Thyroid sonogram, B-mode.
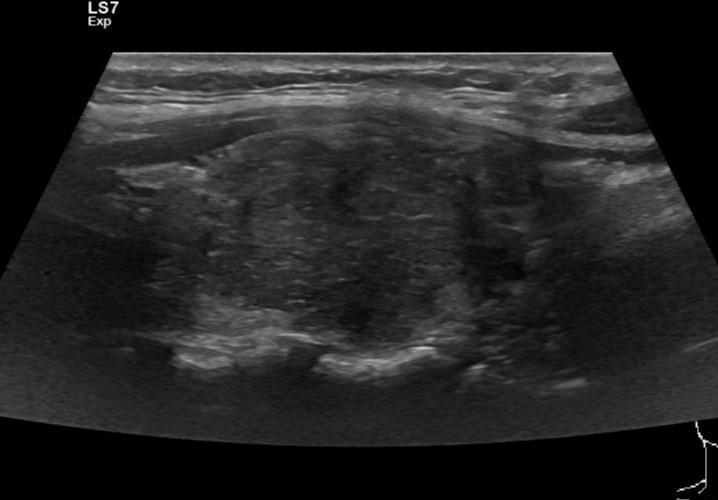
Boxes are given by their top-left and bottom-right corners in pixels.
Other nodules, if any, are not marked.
Thyroid nodule at (189,114) to (582,347). Its width is about half of the image's. The biopsy-confirmed diagnosis is malignant.